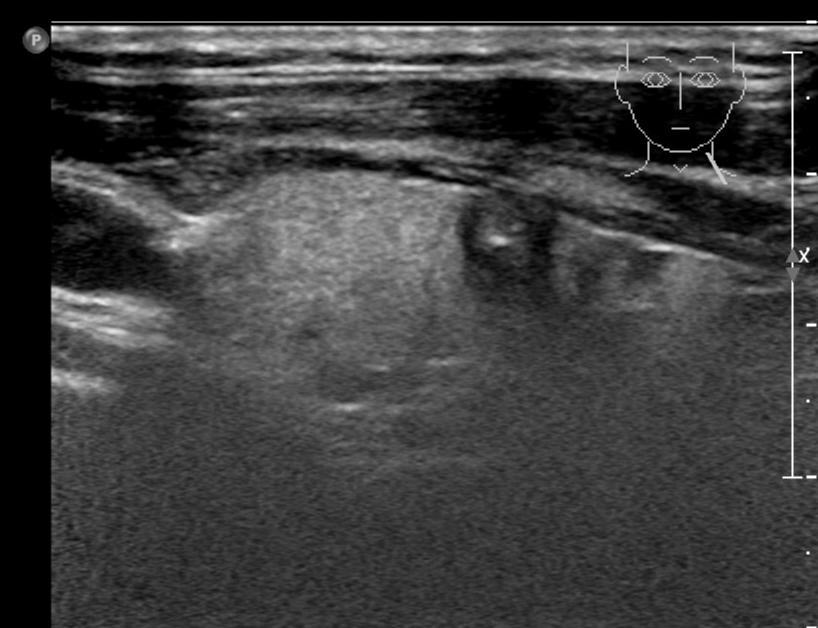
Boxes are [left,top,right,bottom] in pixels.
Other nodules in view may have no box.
Thyroid sonogram, B-mode.
Thyroid nodule at [451,179,569,297]. Biopsy showed it to be malignant.